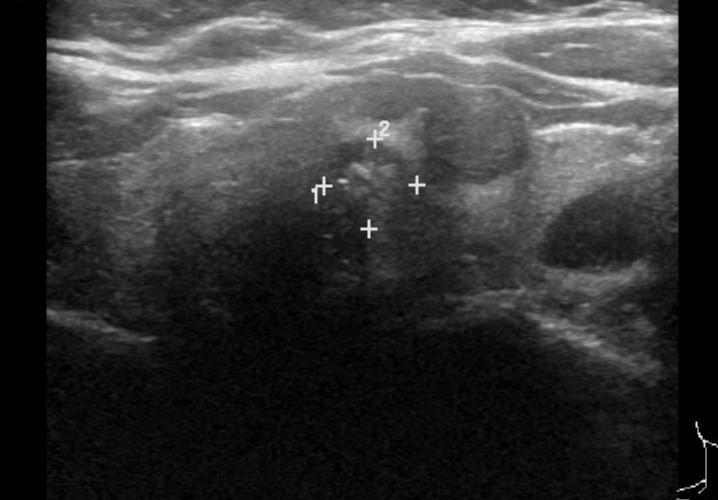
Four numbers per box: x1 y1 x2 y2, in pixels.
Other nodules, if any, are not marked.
Grey-scale thyroid ultrasound image.
A nodule lies at (329 139 410 218). It was malignant on biopsy.